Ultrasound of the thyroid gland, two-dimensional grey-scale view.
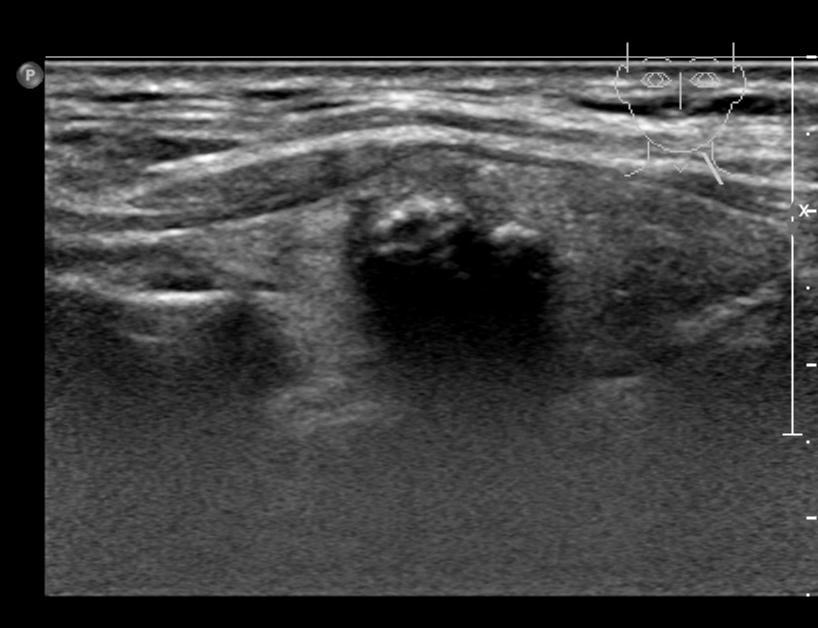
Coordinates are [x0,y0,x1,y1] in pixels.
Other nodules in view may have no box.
Nodule: [340,163,546,309]
Biopsy result: malignant